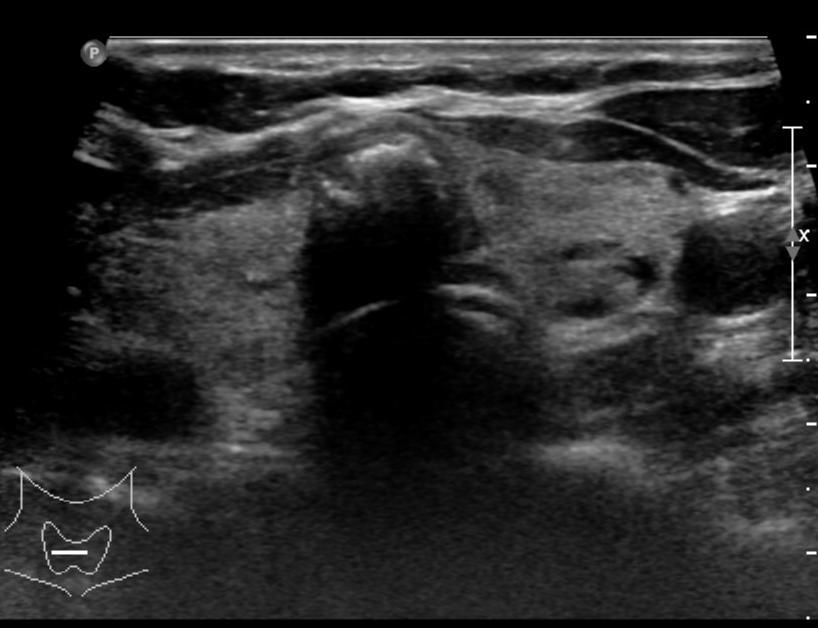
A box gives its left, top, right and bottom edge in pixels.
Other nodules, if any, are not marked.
B-mode thyroid ultrasound.
The nodule is at [297, 122, 477, 237]. Biopsy showed it to be malignant.